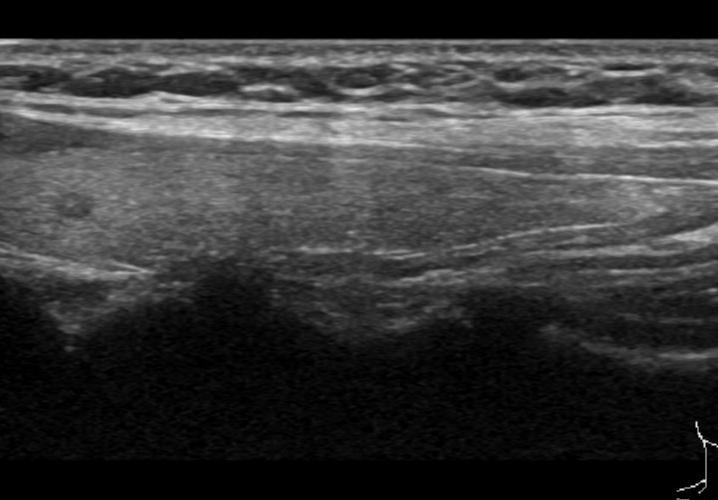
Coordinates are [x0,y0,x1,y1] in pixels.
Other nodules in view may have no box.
Still image from a thyroid ultrasound examination.
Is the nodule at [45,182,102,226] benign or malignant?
Benign on biopsy.